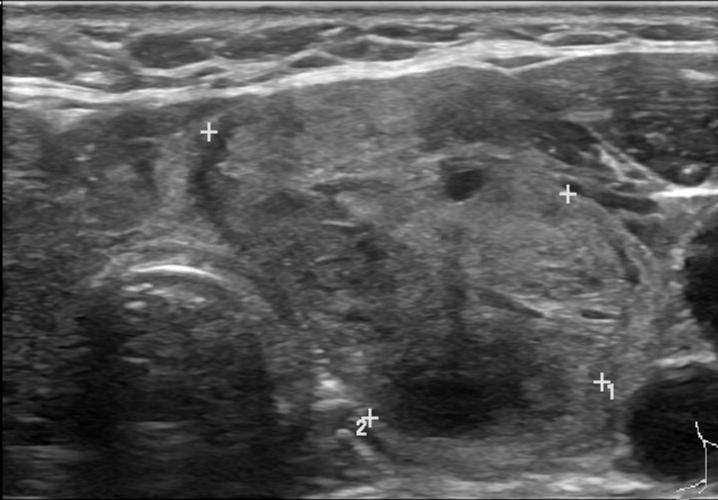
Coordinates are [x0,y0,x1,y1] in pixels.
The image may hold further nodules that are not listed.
This is a B-mode ultrasound image of the thyroid gland.
{"nodules": [{"box": [203,105,619,427]}], "biopsy": "benign"}